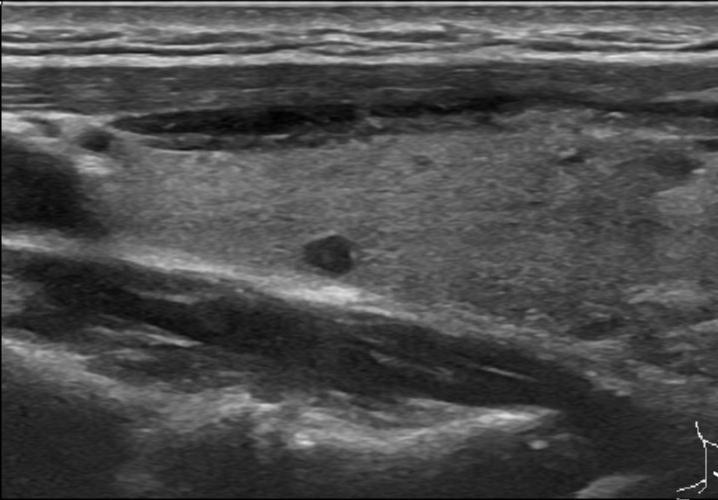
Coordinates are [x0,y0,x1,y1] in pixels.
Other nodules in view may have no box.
Still image from a thyroid ultrasound examination.
Pathology: benign
Location: [293,220,366,284]